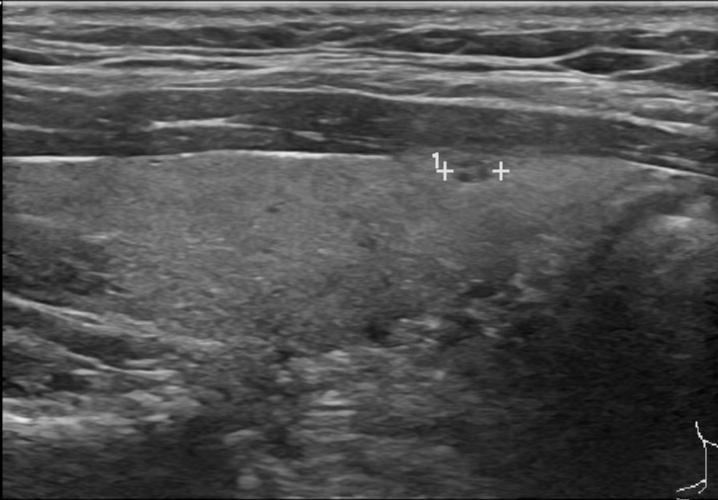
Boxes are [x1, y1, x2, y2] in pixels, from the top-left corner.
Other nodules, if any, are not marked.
B-mode thyroid ultrasound.
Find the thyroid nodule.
The nodule is at [449, 151, 497, 188].
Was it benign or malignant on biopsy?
Biopsy showed a benign nodule.